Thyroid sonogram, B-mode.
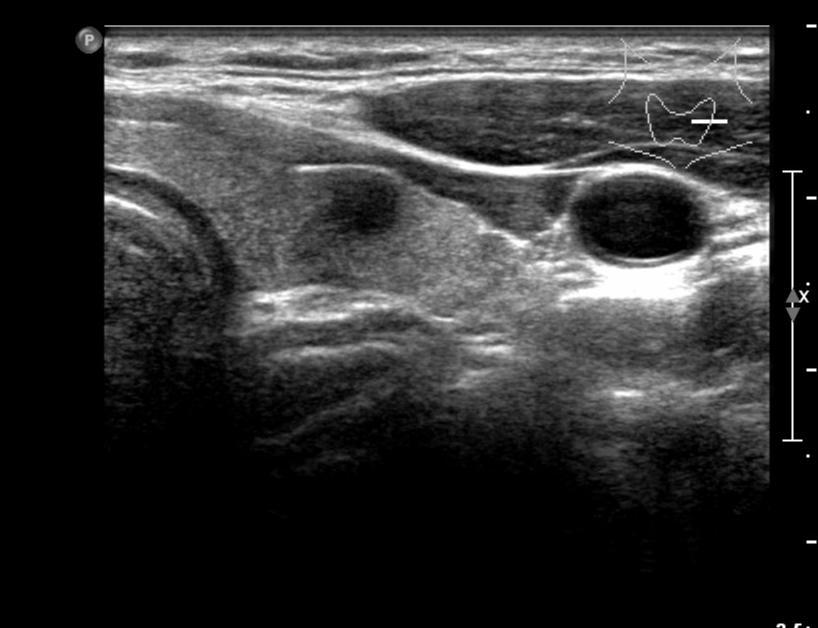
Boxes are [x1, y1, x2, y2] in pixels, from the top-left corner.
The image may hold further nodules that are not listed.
The nodule is at [307, 159, 408, 238]. The biopsy-confirmed diagnosis is malignant.